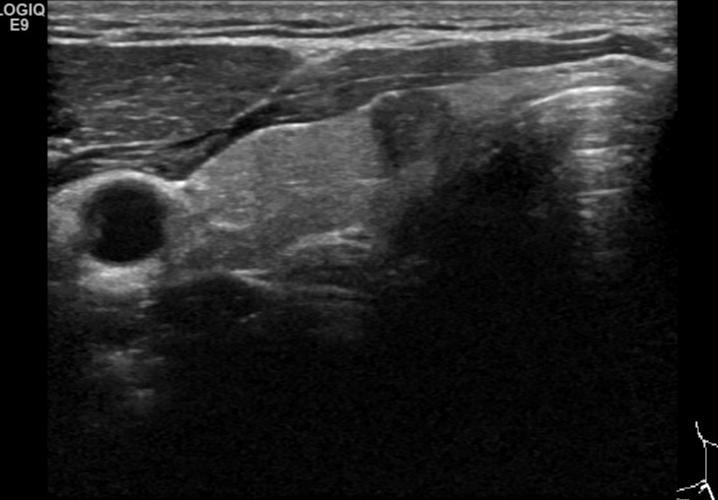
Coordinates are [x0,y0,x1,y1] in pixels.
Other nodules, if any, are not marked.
Thyroid sonogram, B-mode.
A thyroid nodule is seen at [361,85,453,168]. Biopsy showed it to be malignant.